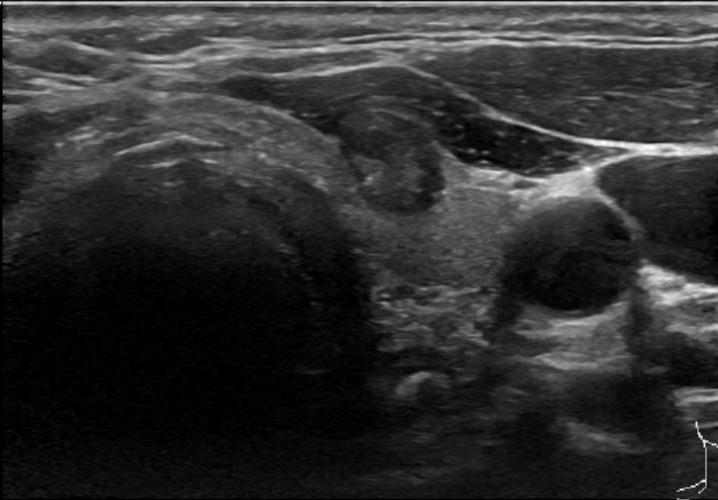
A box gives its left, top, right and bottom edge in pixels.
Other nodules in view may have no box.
Ultrasound of the thyroid gland, two-dimensional grey-scale view.
{"nodules": [{"box": [326, 94, 453, 218]}], "biopsy": "malignant"}